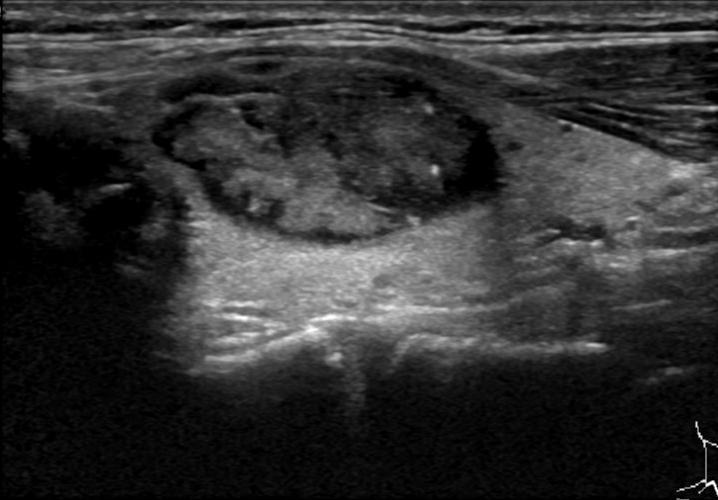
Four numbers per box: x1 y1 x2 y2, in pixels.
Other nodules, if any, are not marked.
Grey-scale thyroid ultrasound image.
A thyroid nodule is seen at (152 57 518 251). Biopsy result: malignant.